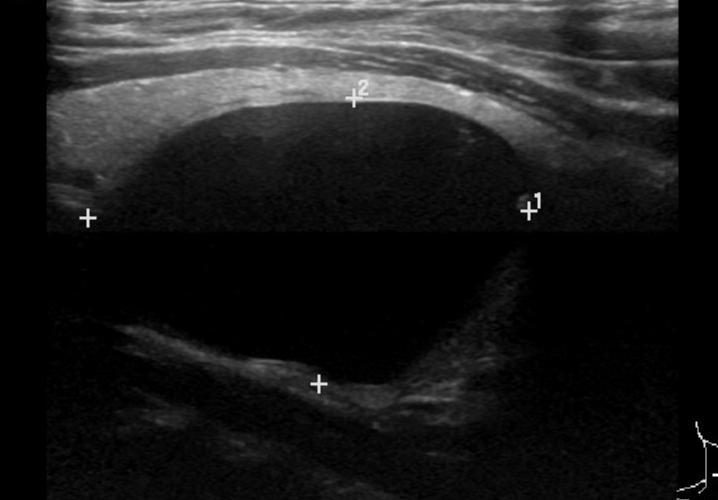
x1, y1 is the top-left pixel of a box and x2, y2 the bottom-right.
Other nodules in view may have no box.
Neck ultrasound showing the thyroid, grey scale.
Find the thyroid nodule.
At (x1=95 y1=101 x2=541 y2=389).
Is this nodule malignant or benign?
Benign on biopsy.